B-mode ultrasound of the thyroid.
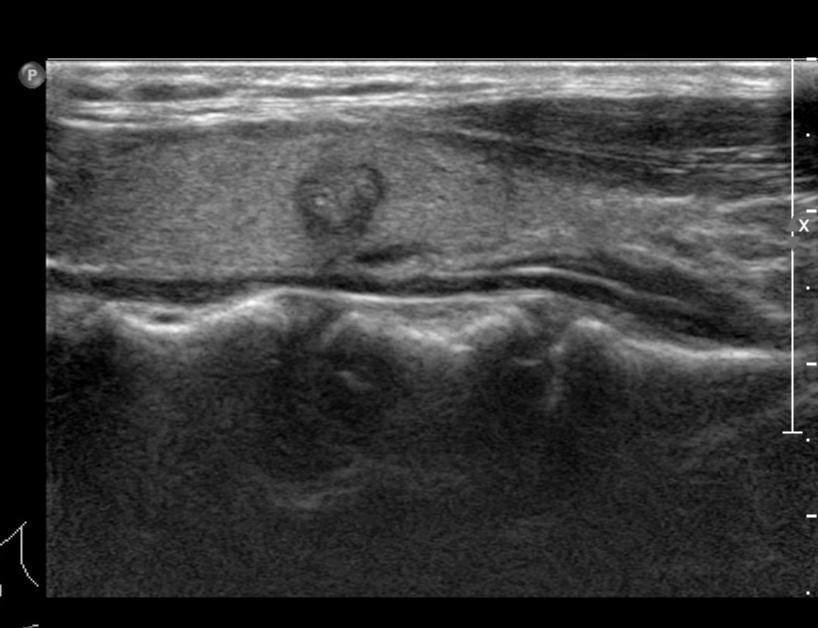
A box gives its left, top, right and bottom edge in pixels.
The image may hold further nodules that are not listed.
Nodule: [286, 153, 391, 244]
Biopsy result: malignant